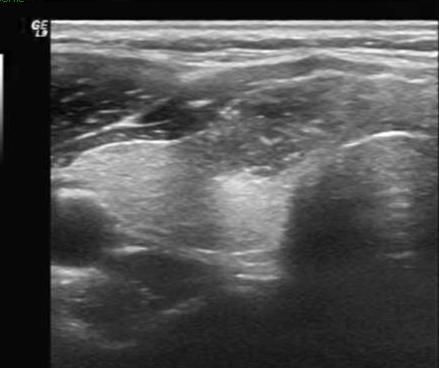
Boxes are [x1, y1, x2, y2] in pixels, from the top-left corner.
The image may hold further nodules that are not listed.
Grey-scale thyroid ultrasound image.
nodule box: [192, 89, 346, 182]
biopsy: malignant